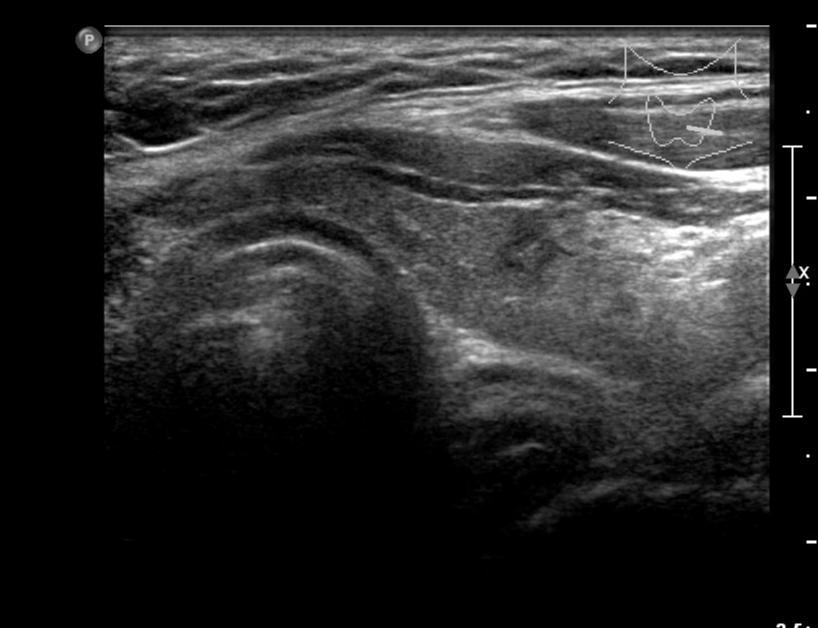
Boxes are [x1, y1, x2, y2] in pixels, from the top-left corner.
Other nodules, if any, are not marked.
B-mode ultrasound of the thyroid.
Findings: The nodule is at [492, 198, 571, 299].
Pathology: Malignant nodule.